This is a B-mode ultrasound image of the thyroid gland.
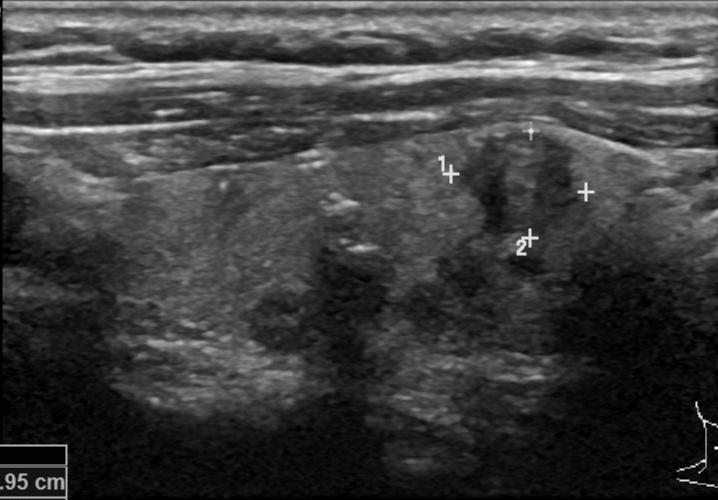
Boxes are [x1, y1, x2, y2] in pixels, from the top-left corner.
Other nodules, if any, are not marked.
Biopsy result: malignant
Nodule: [457, 129, 574, 232]